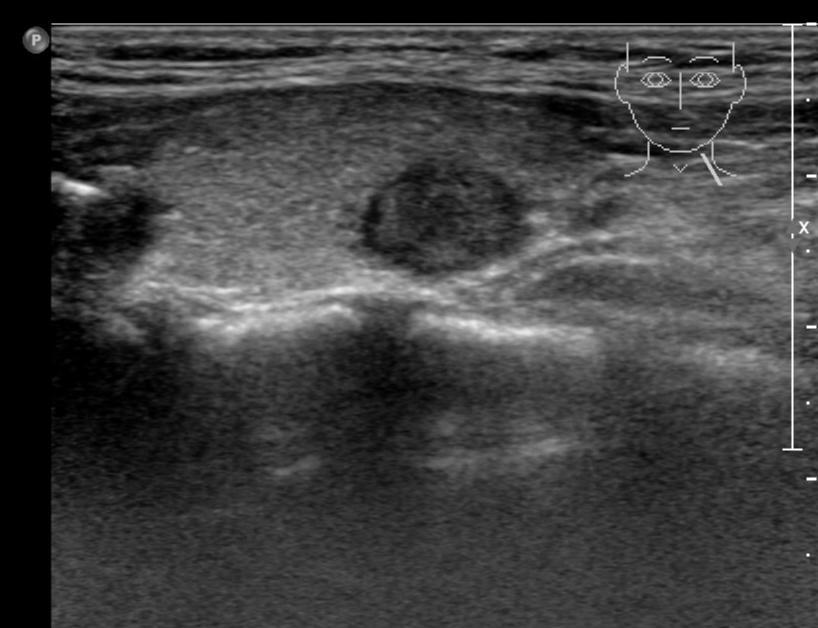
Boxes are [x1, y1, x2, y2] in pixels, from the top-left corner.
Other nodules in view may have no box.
Grey-scale thyroid ultrasound image.
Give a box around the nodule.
[360, 147, 537, 278]
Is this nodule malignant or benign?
Malignant.